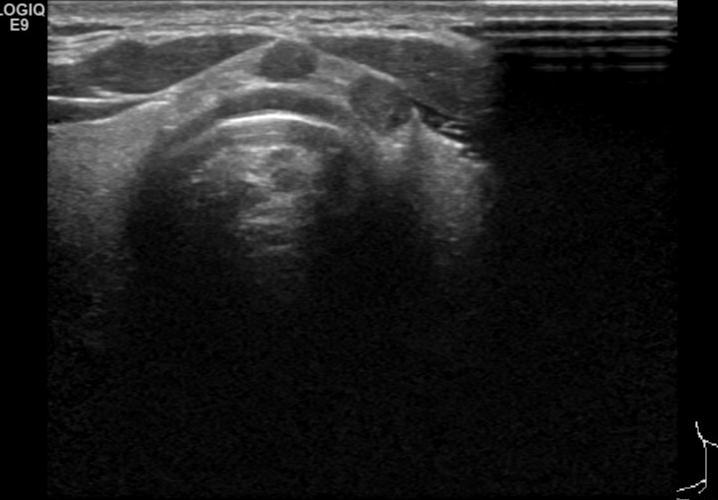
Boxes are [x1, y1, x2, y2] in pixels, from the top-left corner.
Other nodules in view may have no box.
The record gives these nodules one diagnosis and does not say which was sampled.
Grey-scale thyroid ultrasound image.
FINDINGS
Two nodules, left to right, at [248, 32, 325, 84]; [343, 63, 420, 141].
DIAGNOSIS
Malignant (one diagnosis for the nodules together).